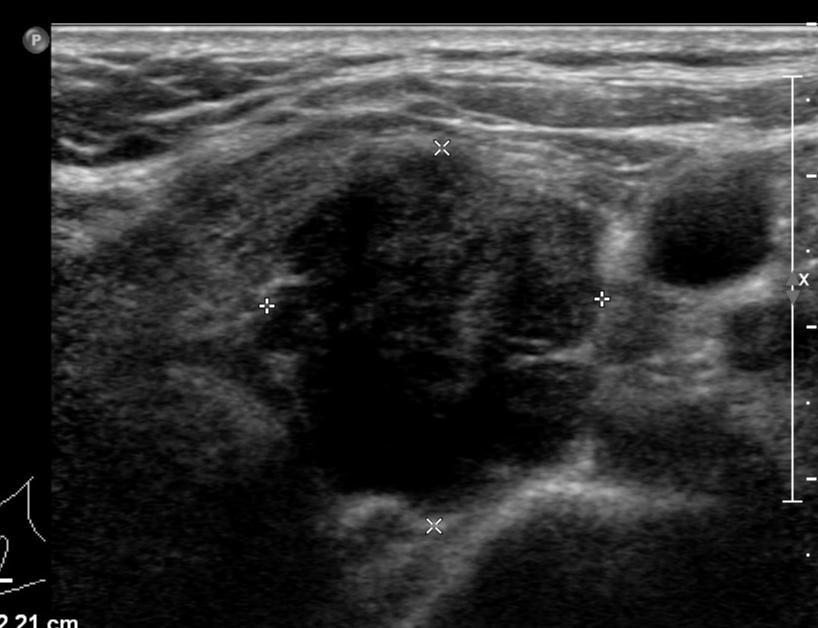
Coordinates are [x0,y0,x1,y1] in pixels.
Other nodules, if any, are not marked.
Grey-scale thyroid ultrasound image.
Biopsy-proven malignant nodule at [275,147,585,512].